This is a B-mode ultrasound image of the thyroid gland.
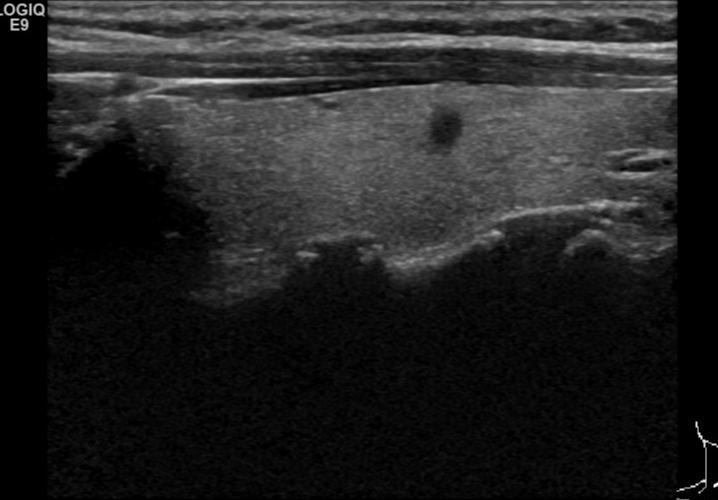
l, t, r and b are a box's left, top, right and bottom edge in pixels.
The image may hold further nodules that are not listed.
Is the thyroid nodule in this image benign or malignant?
Malignant.
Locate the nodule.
At (l=420, t=98, r=470, b=170).